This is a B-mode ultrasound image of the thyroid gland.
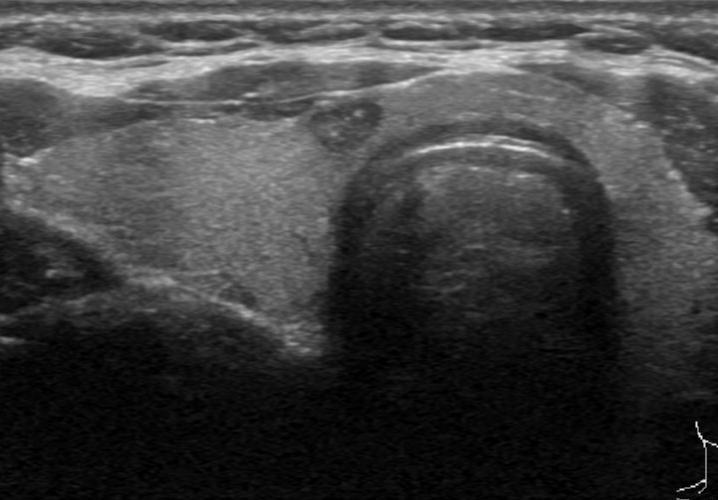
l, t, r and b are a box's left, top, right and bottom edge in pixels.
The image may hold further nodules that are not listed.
FINDINGS
A nodule lies at (l=292, t=89, r=398, b=159).
BIOPSY
Malignant nodule.